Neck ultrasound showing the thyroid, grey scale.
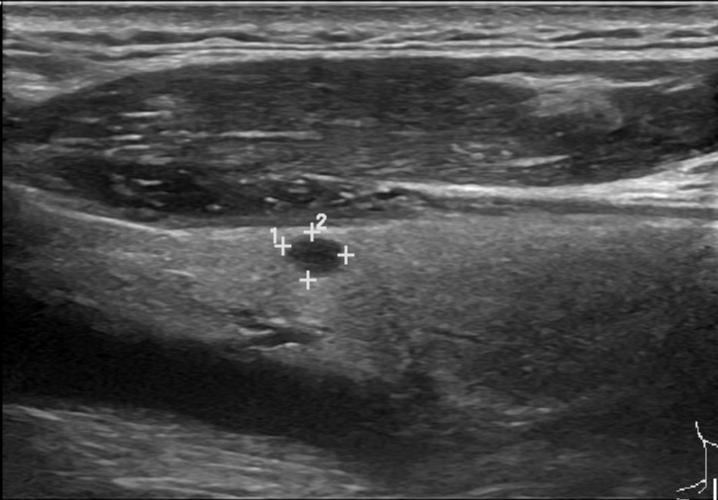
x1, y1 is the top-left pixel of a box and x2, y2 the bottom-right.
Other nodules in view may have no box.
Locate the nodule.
(x1=284 y1=234 x2=340 y2=275)
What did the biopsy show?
Benign on biopsy.